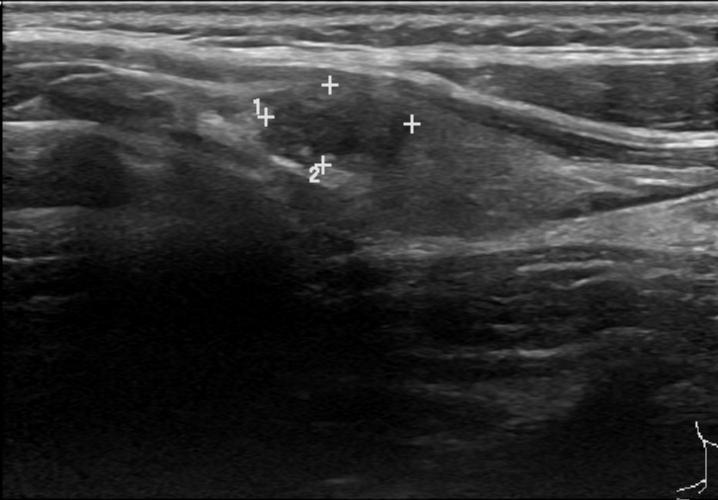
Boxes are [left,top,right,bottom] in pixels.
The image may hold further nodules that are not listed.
Ultrasound of the thyroid gland, two-dimensional grey-scale view.
A malignant thyroid nodule, confirmed by biopsy, at [255,82,409,163].